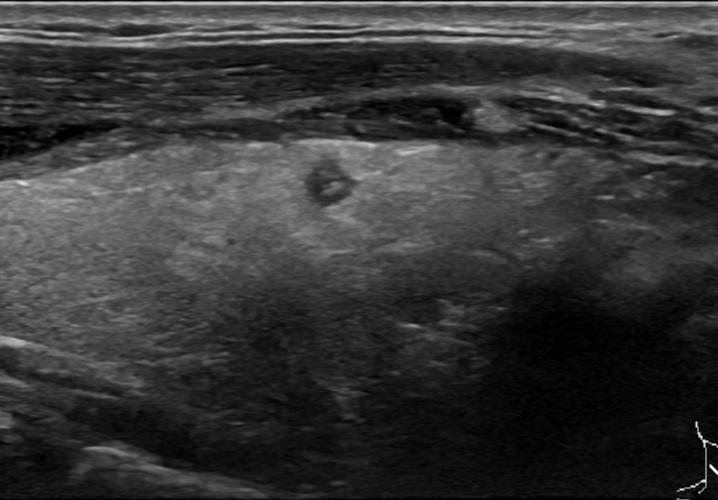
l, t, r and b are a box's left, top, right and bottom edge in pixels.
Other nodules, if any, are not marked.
Still image from a thyroid ultrasound examination.
A malignant thyroid nodule, confirmed by biopsy, at (l=296, t=148, r=364, b=214).